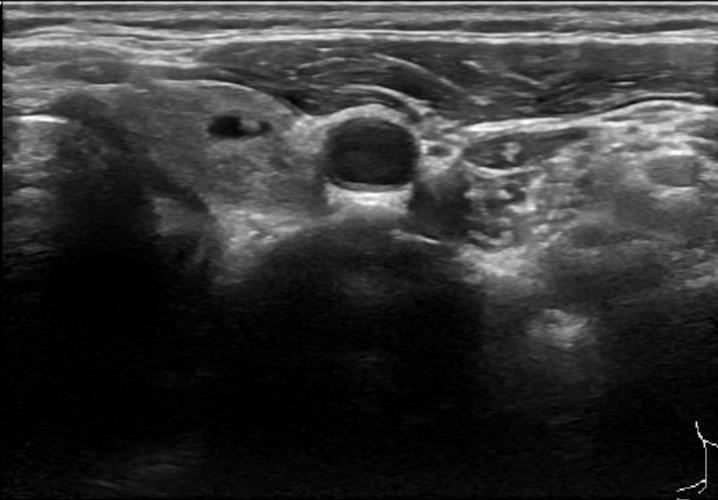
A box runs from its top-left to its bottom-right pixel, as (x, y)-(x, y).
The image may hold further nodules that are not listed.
B-mode thyroid ultrasound.
Findings: The nodule is at (206, 110)-(276, 142). It spans about a tenth of the image width.
Pathology: Benign nodule.